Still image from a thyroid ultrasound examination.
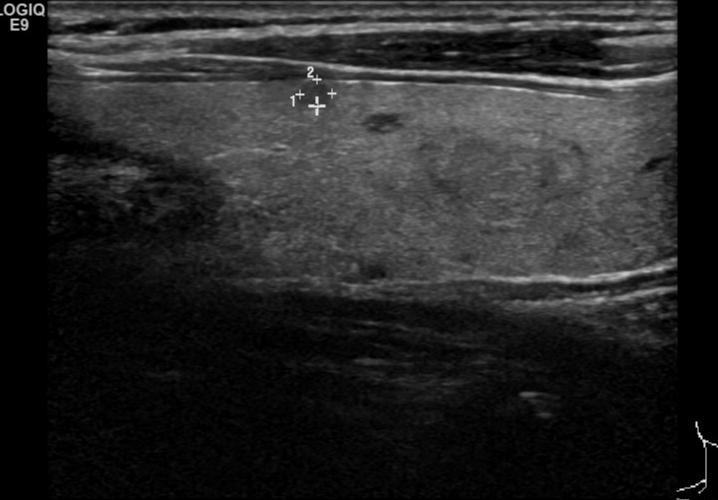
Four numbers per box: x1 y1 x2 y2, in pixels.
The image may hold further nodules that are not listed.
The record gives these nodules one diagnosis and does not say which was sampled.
Two nodules, left to right, at (355 106 404 142); (416 121 586 221). Recorded diagnosis for the nodules together: benign.